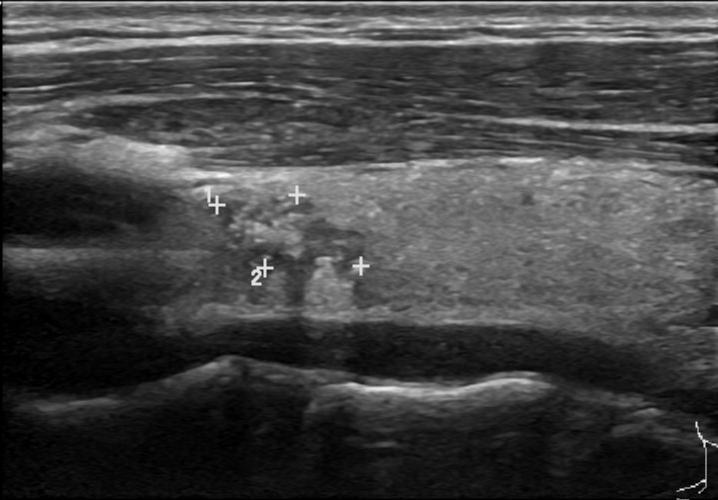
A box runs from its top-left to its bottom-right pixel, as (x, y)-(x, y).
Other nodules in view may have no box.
Grey-scale thyroid ultrasound image.
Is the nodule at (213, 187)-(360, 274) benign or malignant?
Malignant on biopsy.